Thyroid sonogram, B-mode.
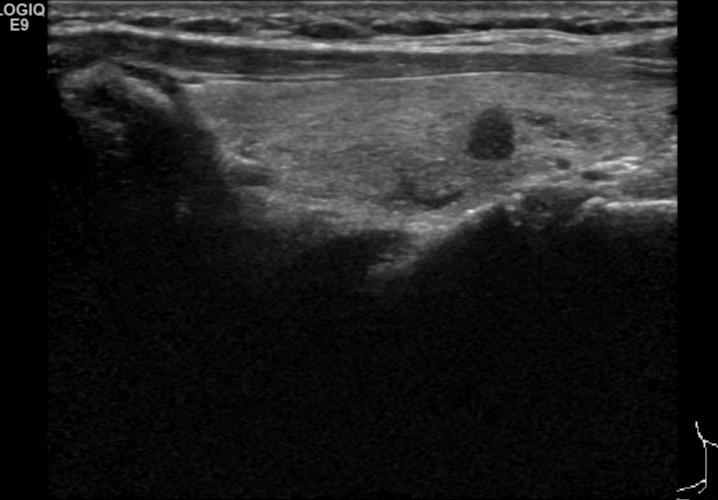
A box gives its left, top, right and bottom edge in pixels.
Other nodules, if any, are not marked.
Location: [459, 93, 517, 169]
Pathology: benign